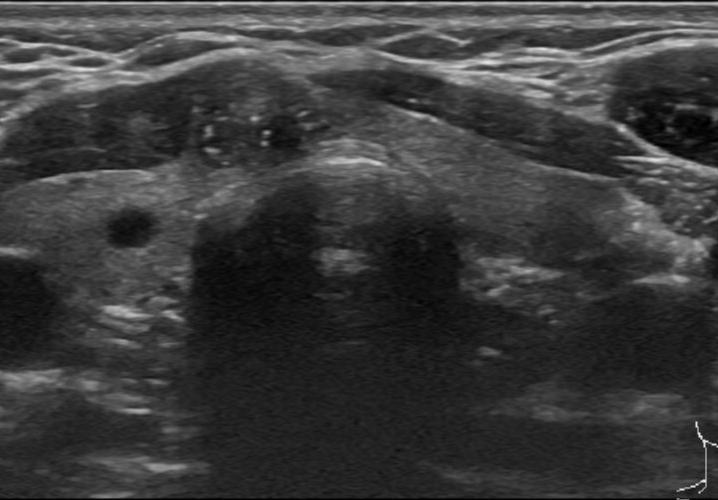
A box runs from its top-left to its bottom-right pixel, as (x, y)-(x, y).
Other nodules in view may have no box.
This is a B-mode ultrasound image of the thyroid gland.
A malignant thyroid nodule, confirmed by biopsy, at (193, 71)-(335, 172).